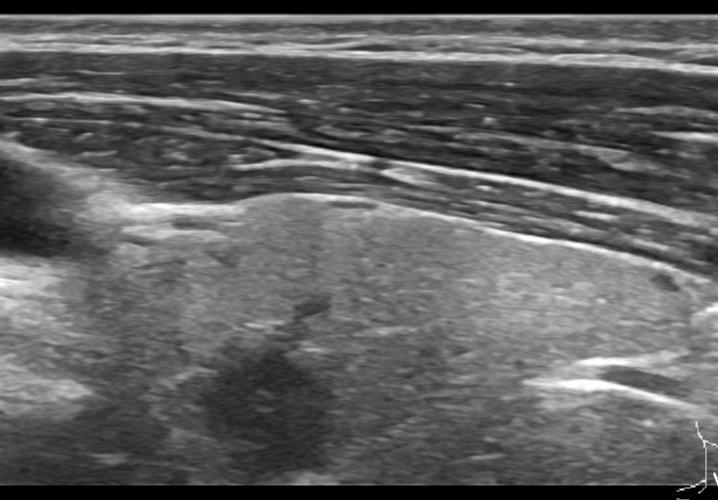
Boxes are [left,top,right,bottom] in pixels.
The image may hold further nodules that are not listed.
Neck ultrasound showing the thyroid, grey scale.
Malignant nodule (biopsy-confirmed): [197,328,332,479].